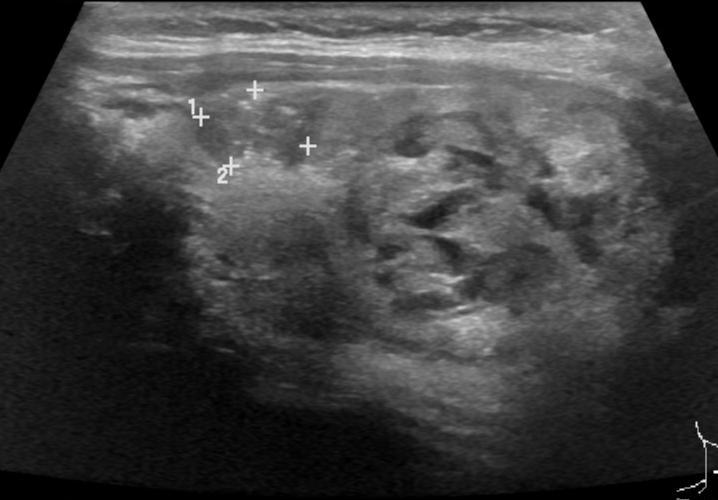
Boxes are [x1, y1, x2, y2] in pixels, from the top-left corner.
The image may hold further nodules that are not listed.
This is a B-mode ultrasound image of the thyroid gland.
Malignant nodule (biopsy-confirmed): [196, 87, 308, 166].